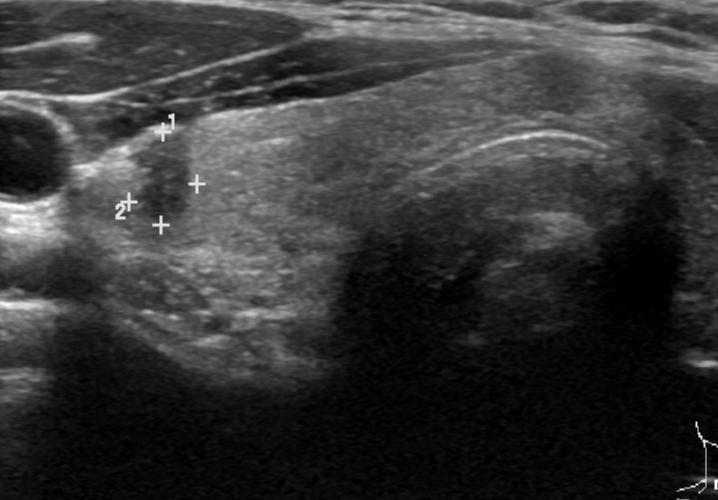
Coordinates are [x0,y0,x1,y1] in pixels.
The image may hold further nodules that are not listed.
B-mode ultrasound of the thyroid.
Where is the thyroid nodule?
At [123,135,194,224].
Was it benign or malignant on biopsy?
Biopsy showed a malignant nodule.